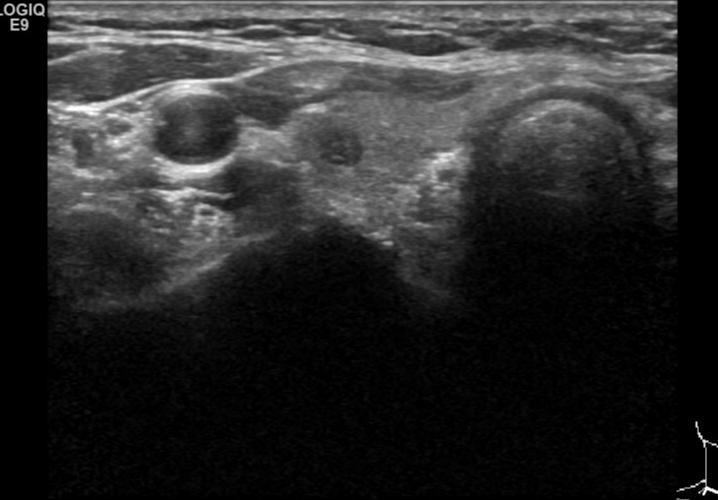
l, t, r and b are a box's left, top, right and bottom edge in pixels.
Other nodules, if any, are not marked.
B-mode thyroid ultrasound.
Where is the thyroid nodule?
(l=308, t=121, r=373, b=177)
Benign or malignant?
Biopsy showed a malignant nodule.